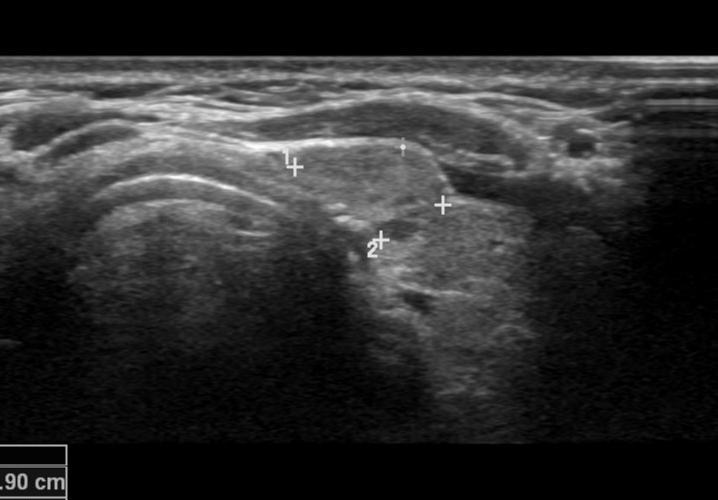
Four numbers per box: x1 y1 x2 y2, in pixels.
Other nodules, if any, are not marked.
B-mode thyroid ultrasound.
There is a thyroid nodule at (303 139 437 235). Biopsy confirmed a benign nodule.